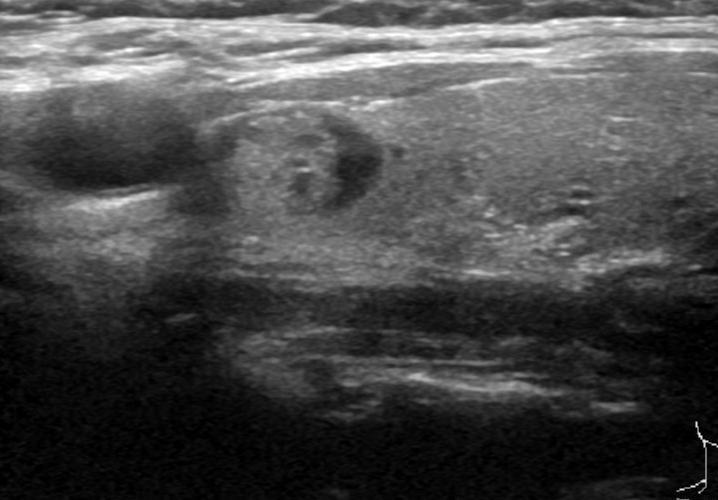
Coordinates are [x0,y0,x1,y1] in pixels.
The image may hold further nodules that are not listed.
Neck ultrasound showing the thyroid, grey scale.
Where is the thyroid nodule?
The nodule is at [207,106,402,227].
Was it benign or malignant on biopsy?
Biopsy showed a benign nodule.